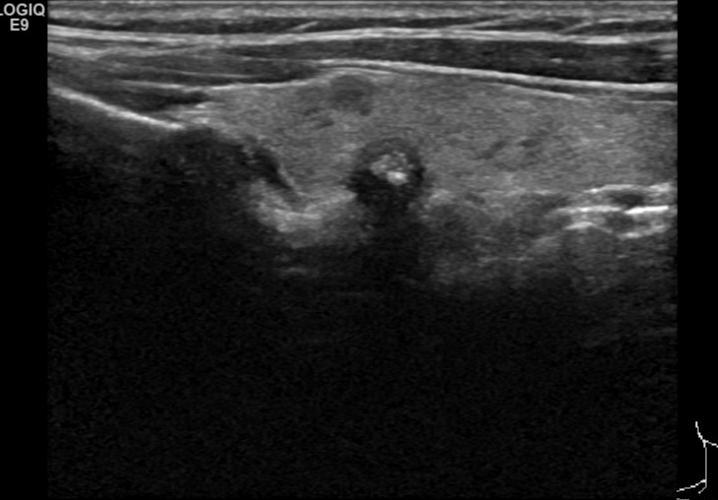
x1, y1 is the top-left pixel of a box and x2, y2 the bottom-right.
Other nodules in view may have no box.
Still image from a thyroid ultrasound examination.
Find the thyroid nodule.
The nodule is at (x1=348 y1=131 x2=429 y2=210).
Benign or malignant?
Malignant.